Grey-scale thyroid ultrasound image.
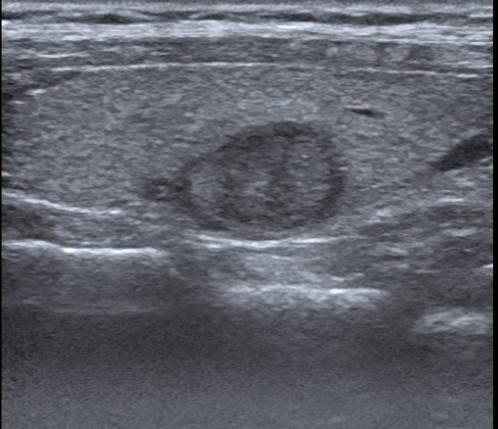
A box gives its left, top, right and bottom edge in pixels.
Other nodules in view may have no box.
There is a thyroid nodule at [168, 114, 352, 243]. Biopsy result: malignant.